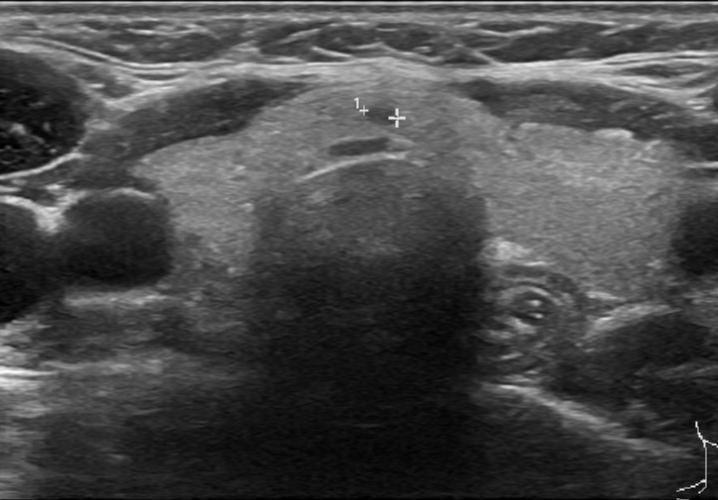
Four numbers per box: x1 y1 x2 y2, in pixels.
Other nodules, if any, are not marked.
B-mode ultrasound of the thyroid.
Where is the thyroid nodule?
At (365 98 388 130).
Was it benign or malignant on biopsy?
Benign.